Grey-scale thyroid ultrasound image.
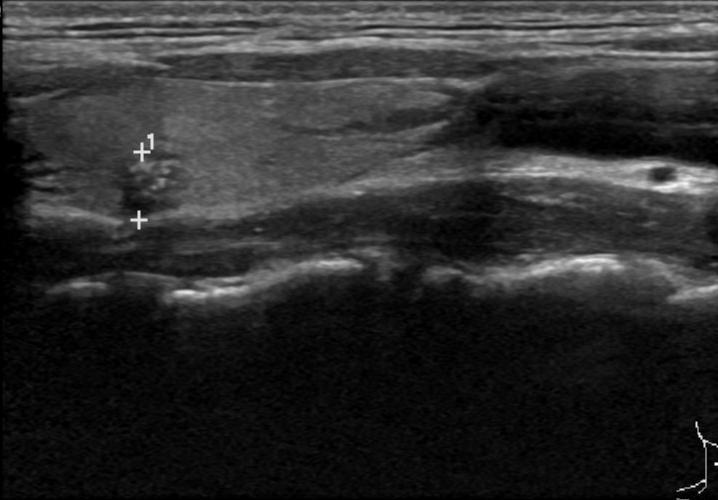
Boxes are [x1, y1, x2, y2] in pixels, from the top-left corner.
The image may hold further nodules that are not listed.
Malignant nodule (biopsy-confirmed): [112, 150, 187, 218].